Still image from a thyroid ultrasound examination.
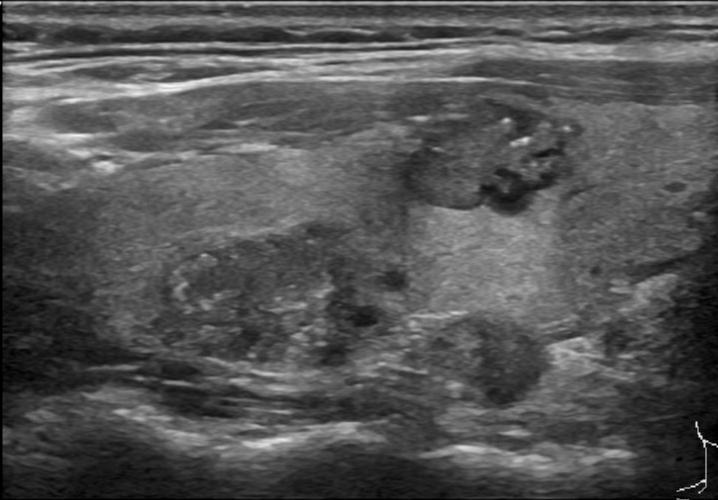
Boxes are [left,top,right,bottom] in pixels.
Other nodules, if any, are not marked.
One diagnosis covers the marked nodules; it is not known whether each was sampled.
{"nodules": [{"box": [138,222,410,367]}, {"box": [397,87,578,214]}], "recorded_diagnosis": "malignant"}